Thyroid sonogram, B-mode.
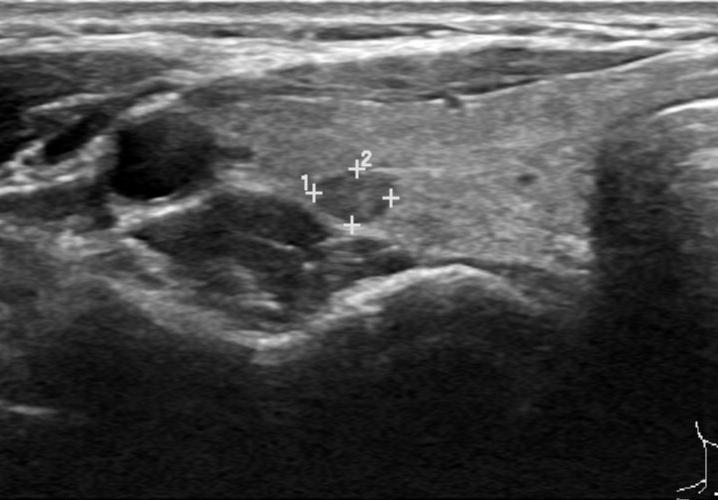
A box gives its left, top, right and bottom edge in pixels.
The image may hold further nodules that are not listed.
FINDINGS
The nodule is at [315, 169, 390, 220].
BIOPSY
Benign.